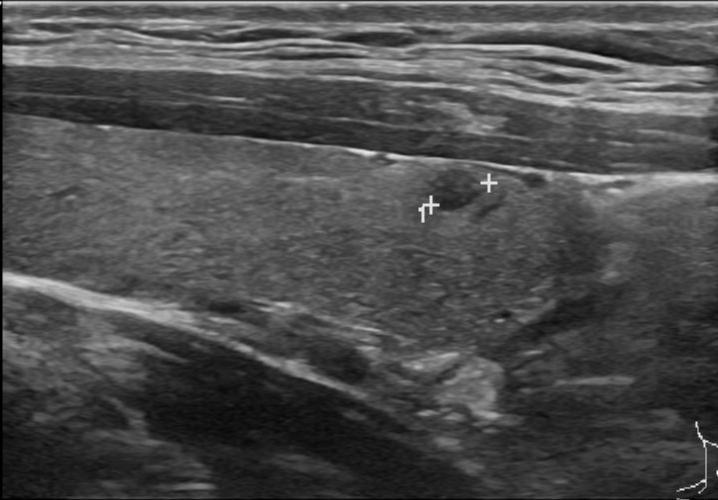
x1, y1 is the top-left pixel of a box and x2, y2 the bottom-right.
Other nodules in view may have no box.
B-mode ultrasound of the thyroid.
biopsy: malignant
nodule box: (x1=416 y1=157 x2=485 y2=214)